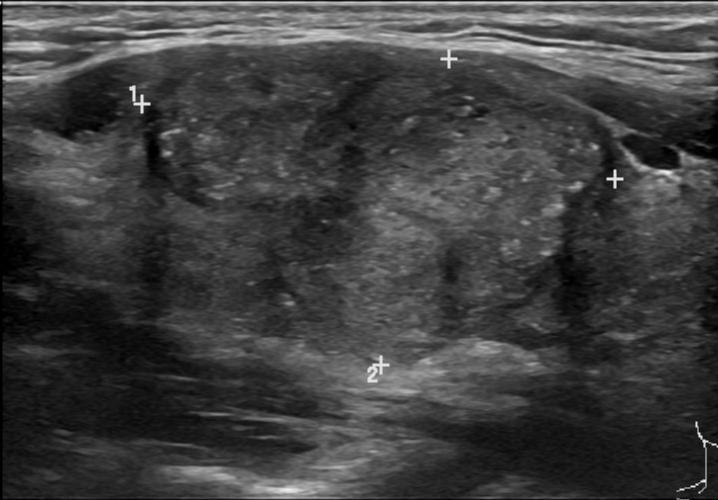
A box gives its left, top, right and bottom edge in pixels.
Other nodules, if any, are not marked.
Thyroid sonogram, B-mode.
Nodule: [143, 49, 610, 357]
Biopsy result: malignant